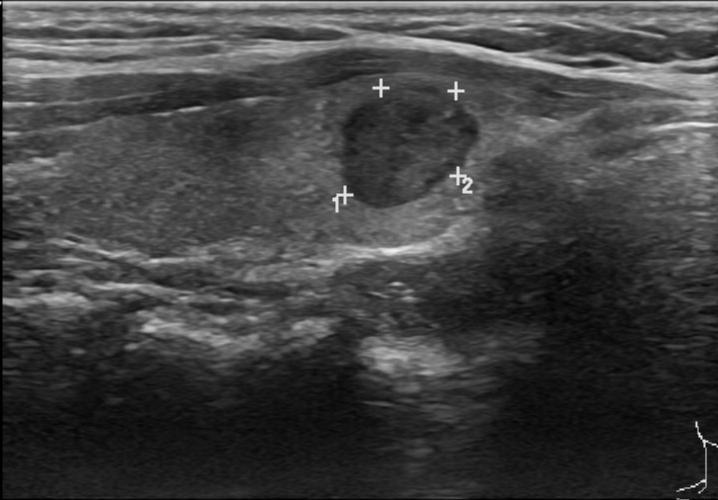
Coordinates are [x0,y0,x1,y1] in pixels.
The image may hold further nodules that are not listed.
B-mode ultrasound of the thyroid.
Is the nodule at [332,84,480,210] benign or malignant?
It was malignant on biopsy.